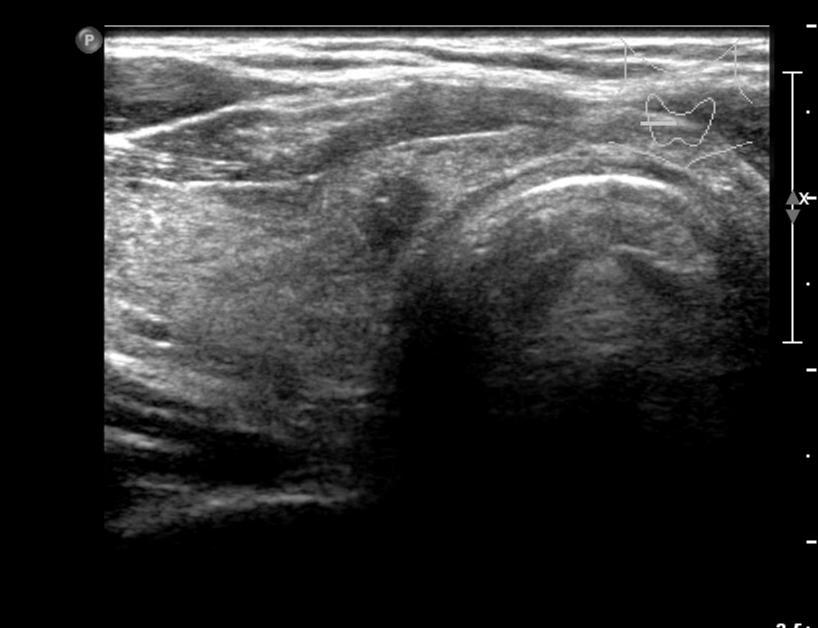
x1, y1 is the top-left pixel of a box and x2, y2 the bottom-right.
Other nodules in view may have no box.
Ultrasound of the thyroid gland, two-dimensional grey-scale view.
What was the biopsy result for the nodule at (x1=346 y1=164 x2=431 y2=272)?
Malignant on biopsy.